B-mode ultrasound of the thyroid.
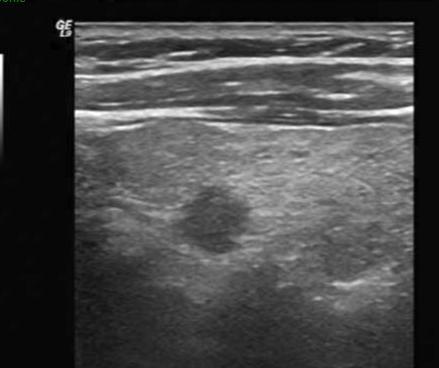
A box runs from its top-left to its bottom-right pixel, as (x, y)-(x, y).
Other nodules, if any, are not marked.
Biopsy-proven malignant nodule at (171, 179)-(258, 262).